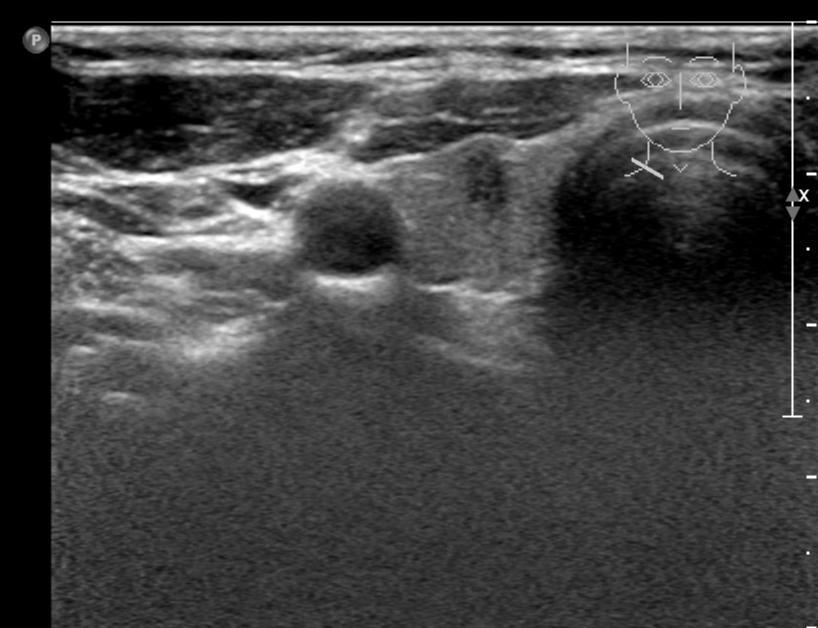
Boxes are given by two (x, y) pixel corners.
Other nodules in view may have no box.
Still image from a thyroid ultrasound examination.
Findings: A thyroid nodule is seen at (456, 139)-(520, 228). It spans less than a tenth of the image width.
Pathology: Malignant.